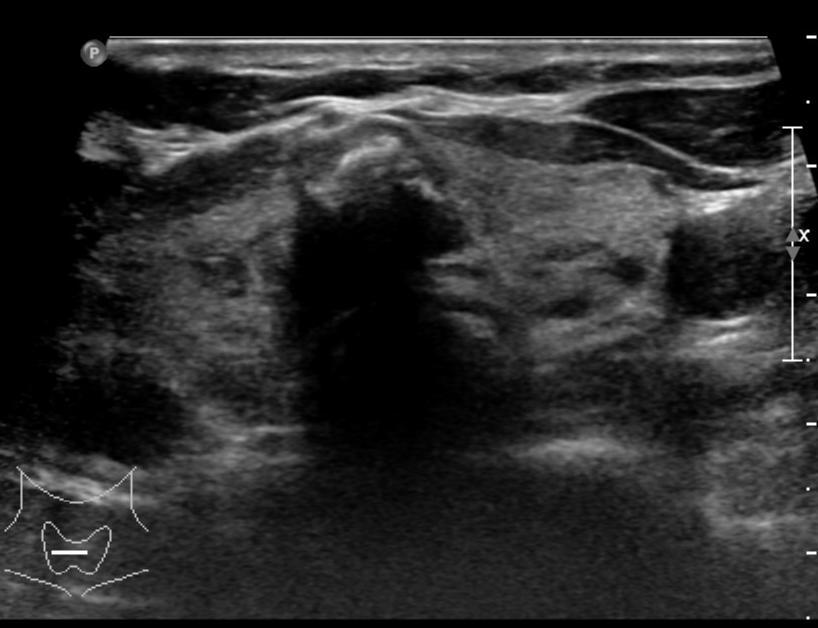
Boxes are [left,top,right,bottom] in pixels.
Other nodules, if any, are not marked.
Thyroid sonogram, B-mode.
Location: [279,108,458,251]
Pathology: malignant